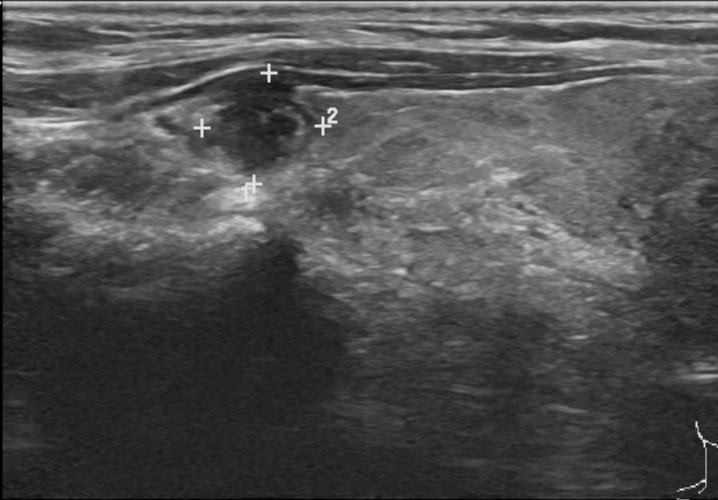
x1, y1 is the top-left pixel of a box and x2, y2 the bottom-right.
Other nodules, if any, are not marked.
Grey-scale thyroid ultrasound image.
The nodule is at (x1=201 y1=76 x2=317 y2=174). It was malignant on biopsy.